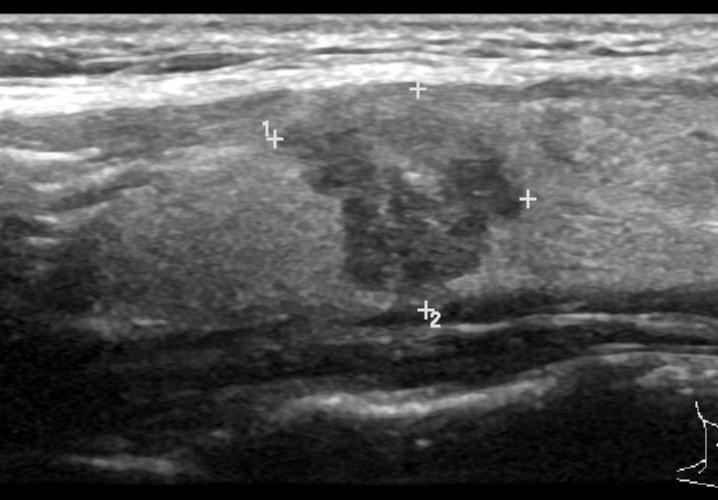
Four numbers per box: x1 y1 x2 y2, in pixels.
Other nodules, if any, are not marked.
Neck ultrasound showing the thyroid, grey scale.
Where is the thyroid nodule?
At (287 90 527 307).
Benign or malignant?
Biopsy showed a malignant nodule.